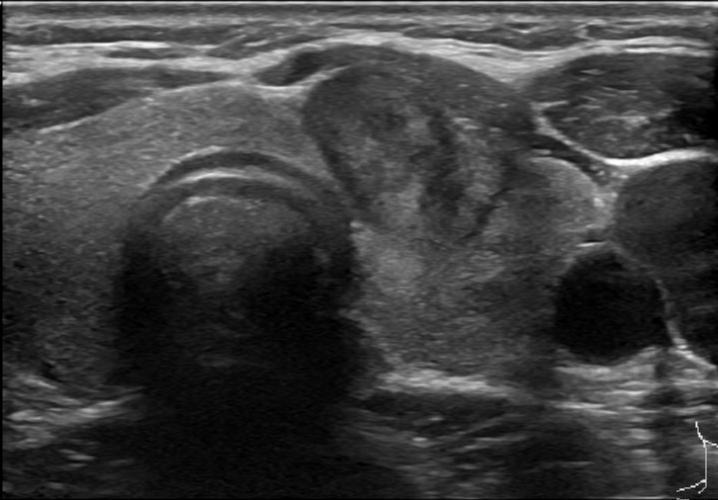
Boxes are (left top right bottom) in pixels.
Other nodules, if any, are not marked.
Neck ultrasound showing the thyroid, grey scale.
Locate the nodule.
(294 49 525 258)
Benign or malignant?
Malignant on biopsy.